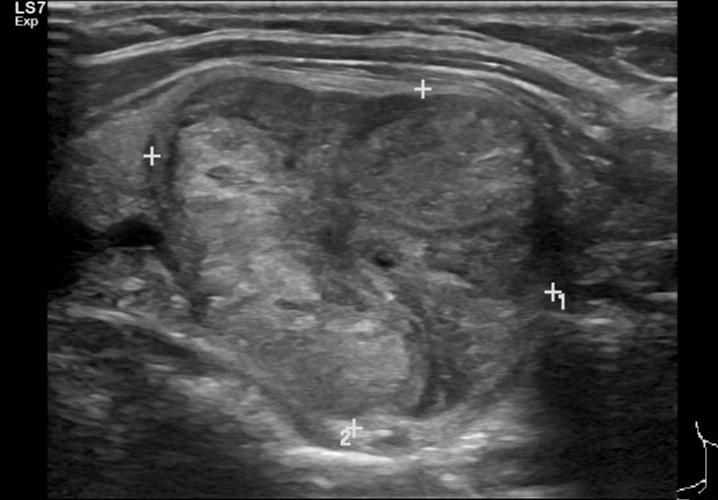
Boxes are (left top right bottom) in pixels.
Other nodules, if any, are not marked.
Thyroid sonogram, B-mode.
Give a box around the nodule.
(167 73 551 435)
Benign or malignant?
Biopsy showed a benign nodule.